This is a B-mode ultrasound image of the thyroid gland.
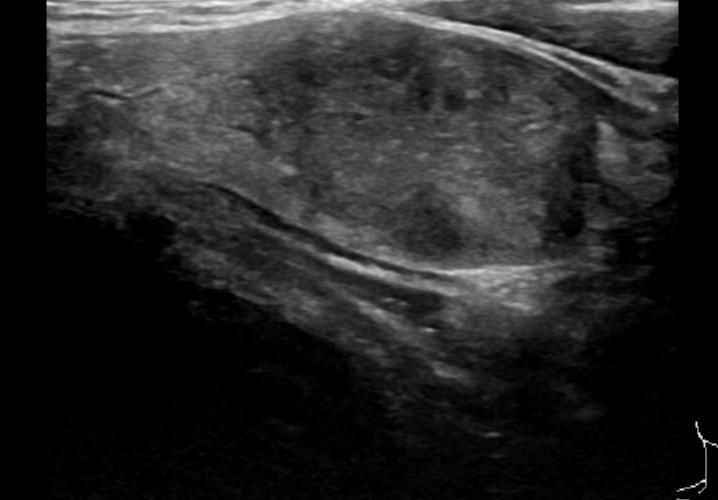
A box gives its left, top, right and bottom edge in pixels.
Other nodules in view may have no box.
Findings: A thyroid nodule is seen at [236, 18, 606, 270]. Its width is about half of the image's.
Pathology: Malignant nodule.